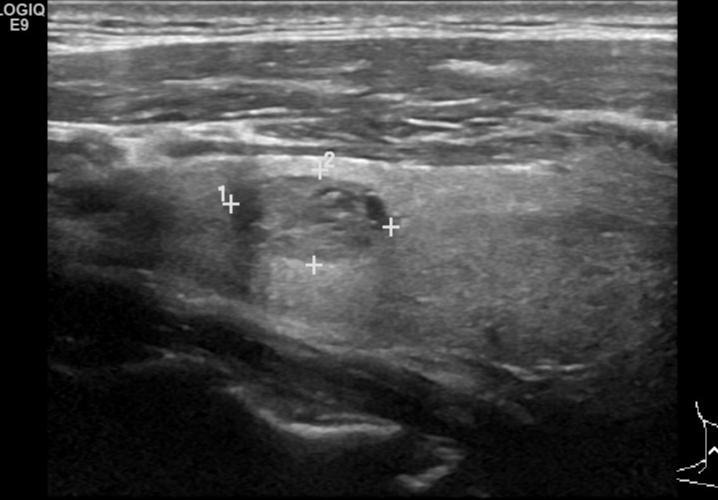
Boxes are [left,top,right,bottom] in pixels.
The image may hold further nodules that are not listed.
Still image from a thyroid ultrasound examination.
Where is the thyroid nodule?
The nodule is at [230,171,382,259].
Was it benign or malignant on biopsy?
It was benign on biopsy.